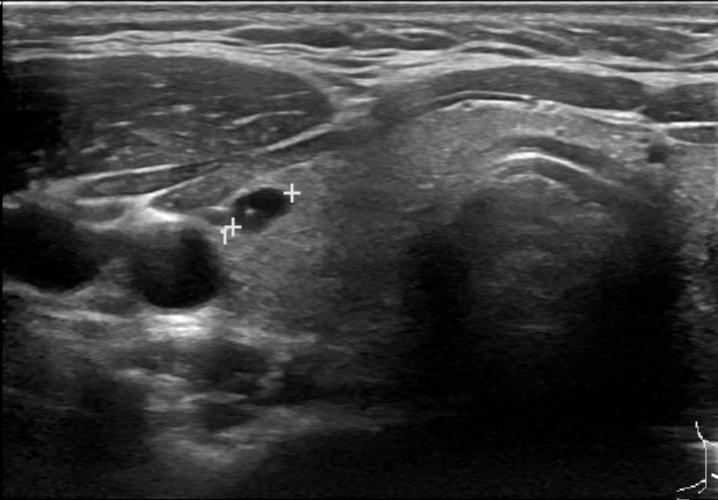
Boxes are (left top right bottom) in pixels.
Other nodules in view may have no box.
Still image from a thyroid ultrasound examination.
Finding: A thyroid nodule is seen at (233 180 291 244). It spans less than a tenth of the image width.
Outcome: Benign nodule.